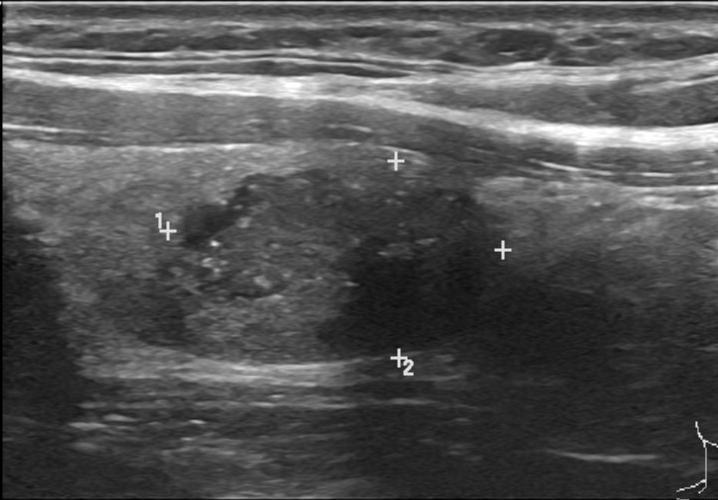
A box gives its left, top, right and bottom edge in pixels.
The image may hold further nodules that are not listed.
Thyroid sonogram, B-mode.
Malignant nodule (biopsy-confirmed): [169, 155, 496, 356].